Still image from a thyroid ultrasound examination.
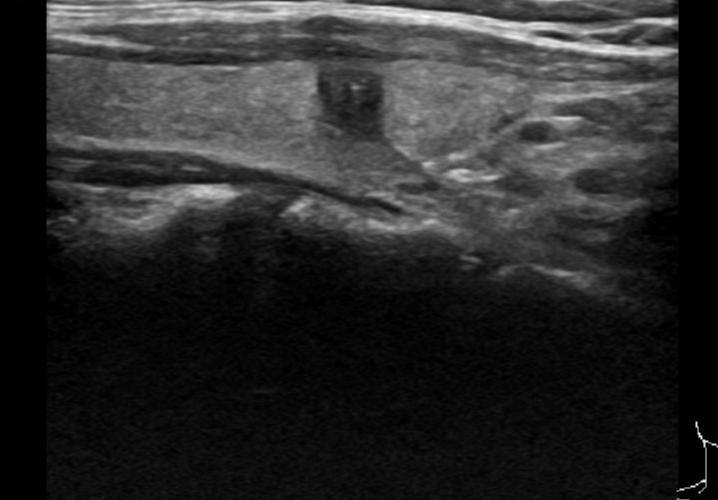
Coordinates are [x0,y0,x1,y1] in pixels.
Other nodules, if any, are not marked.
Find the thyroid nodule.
The nodule is at [309,57,393,140].
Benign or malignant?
Malignant.